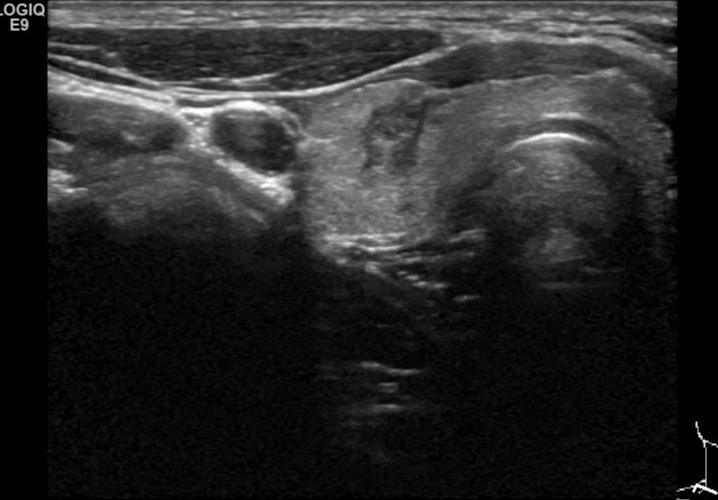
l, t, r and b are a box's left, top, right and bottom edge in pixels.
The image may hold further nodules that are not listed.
B-mode thyroid ultrasound.
There is a thyroid nodule at (l=354, t=80, r=434, b=186). Biopsy confirmed a malignant nodule.